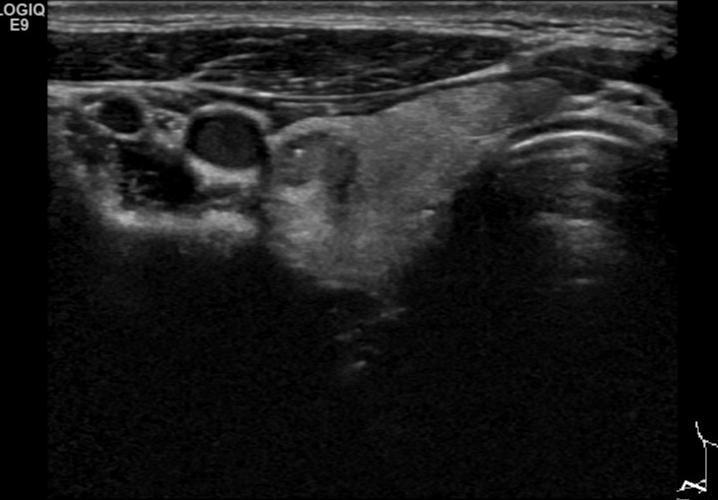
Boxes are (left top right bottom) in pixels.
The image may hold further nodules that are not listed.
Ultrasound of the thyroid gland, two-dimensional grey-scale view.
The nodule is at (264 124 366 203). It spans about an eighth of the image width. Biopsy confirmed a malignant nodule.